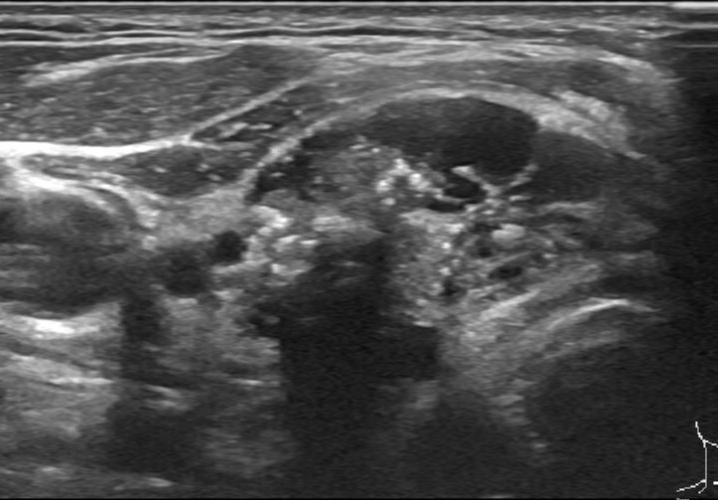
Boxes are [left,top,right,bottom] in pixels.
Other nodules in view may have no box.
B-mode thyroid ultrasound.
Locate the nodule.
The nodule is at [231,83,621,356].
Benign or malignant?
Malignant on biopsy.